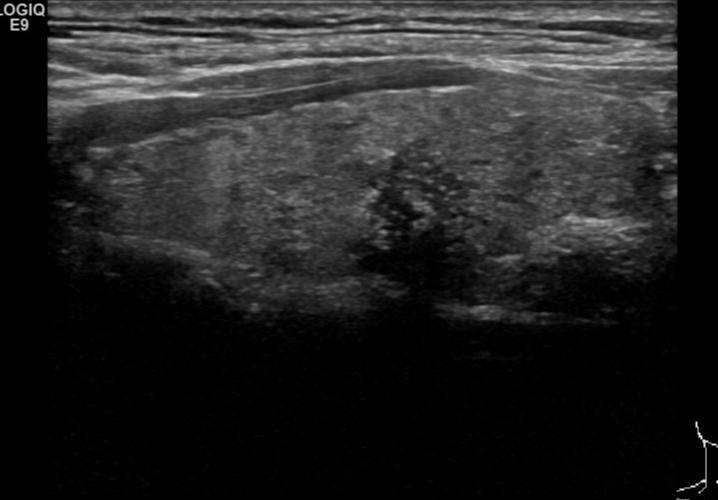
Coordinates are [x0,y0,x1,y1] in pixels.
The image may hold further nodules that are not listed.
This is a B-mode ultrasound image of the thyroid gland.
Biopsy-proven malignant nodule at [365,134,477,278].